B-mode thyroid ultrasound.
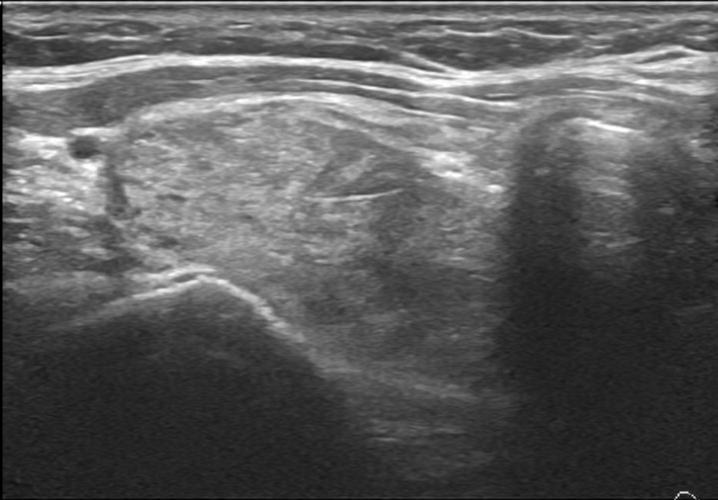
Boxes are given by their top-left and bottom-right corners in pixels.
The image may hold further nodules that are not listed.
Pathology: benign
Location: (115,91) to (484,335)